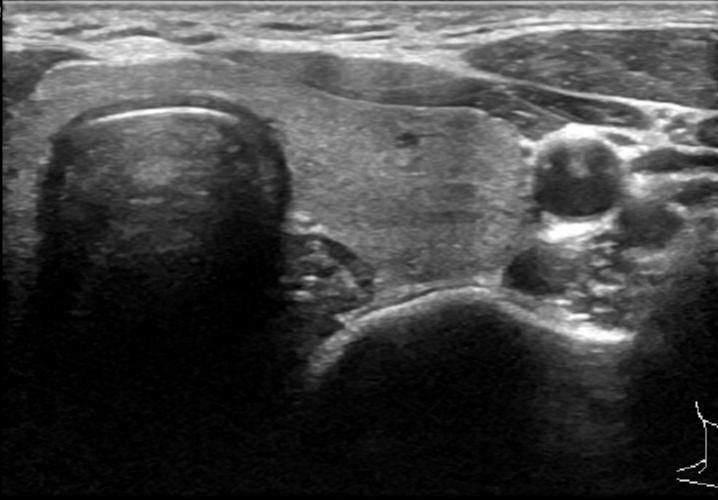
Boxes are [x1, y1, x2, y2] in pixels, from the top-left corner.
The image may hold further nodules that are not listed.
This is a B-mode ultrasound image of the thyroid gland.
{"nodules": [{"box": [384, 126, 422, 153]}], "biopsy": "benign"}